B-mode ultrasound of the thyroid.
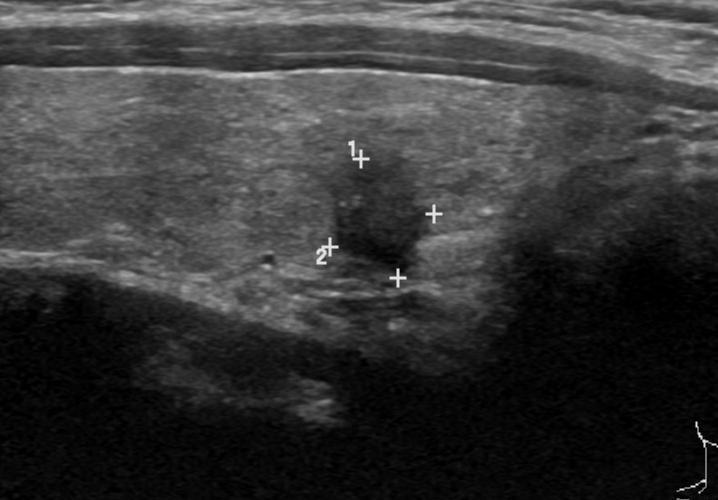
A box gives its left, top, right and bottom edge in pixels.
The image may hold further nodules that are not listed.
There is a thyroid nodule at [332, 159, 432, 269]. It spans about an eighth of the image width. Biopsy showed it to be malignant.